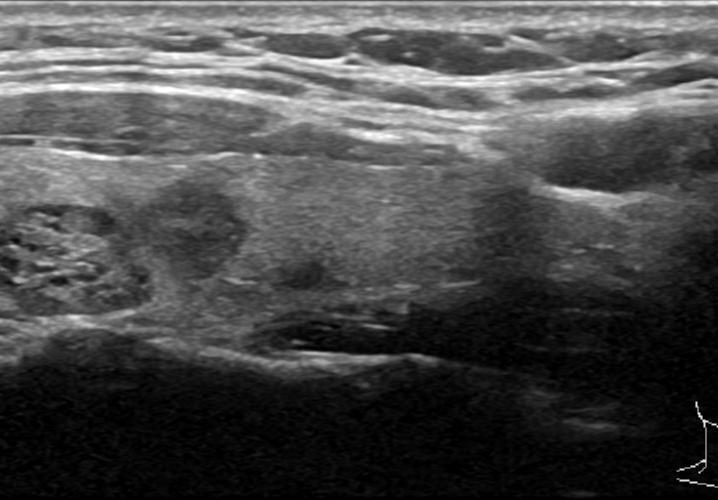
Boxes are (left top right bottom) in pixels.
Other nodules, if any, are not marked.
Ultrasound of the thyroid gland, two-dimensional grey-scale view.
A malignant thyroid nodule, confirmed by biopsy, at (135 165 255 291).